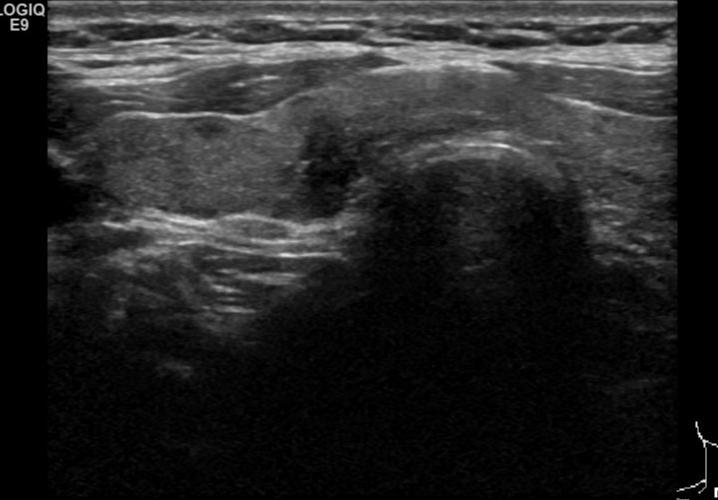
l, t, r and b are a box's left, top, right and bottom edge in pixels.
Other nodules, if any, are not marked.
B-mode thyroid ultrasound.
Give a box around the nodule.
At (l=285, t=102, r=364, b=227).
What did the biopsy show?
Biopsy showed a malignant nodule.